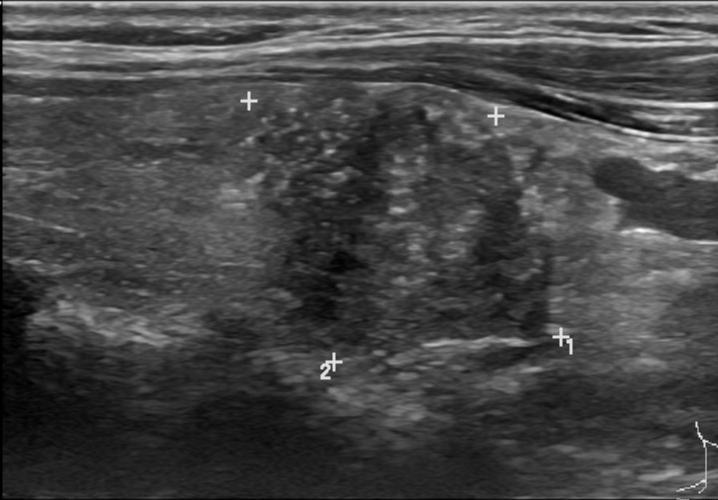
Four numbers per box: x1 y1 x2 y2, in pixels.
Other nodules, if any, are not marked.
Grey-scale thyroid ultrasound image.
Nodule: (256 82 557 351)
Biopsy result: malignant